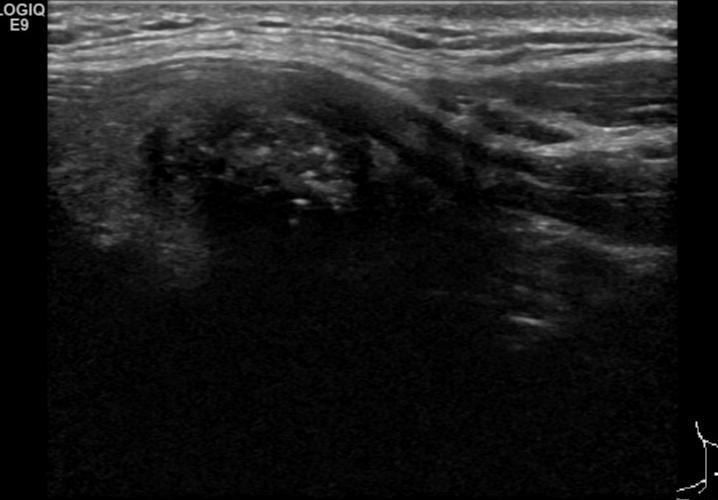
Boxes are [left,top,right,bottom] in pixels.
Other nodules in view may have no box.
B-mode ultrasound of the thyroid.
Pathology: malignant
Location: [126,88,378,259]